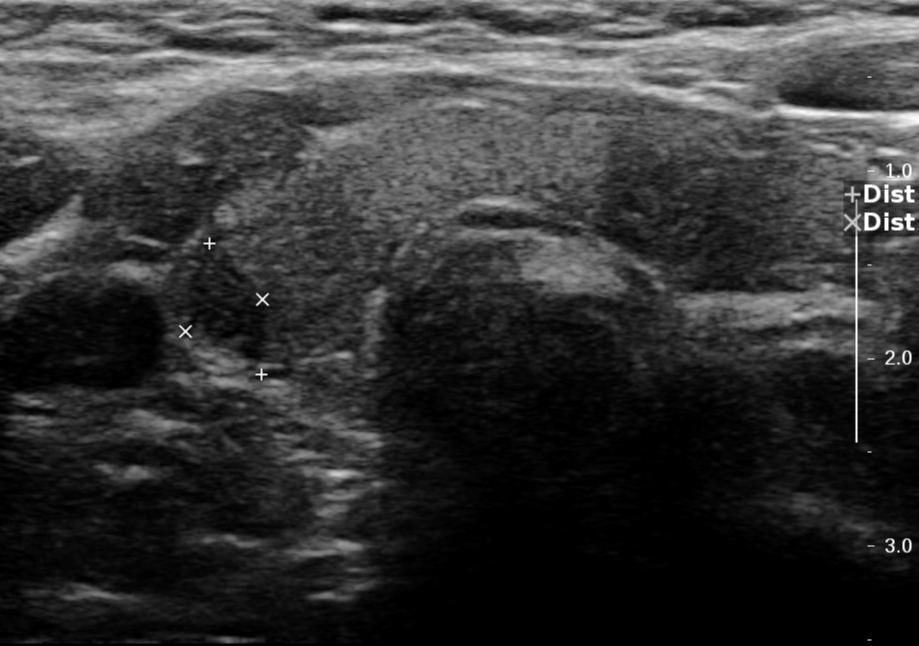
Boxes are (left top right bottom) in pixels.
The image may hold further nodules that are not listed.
Grey-scale thyroid ultrasound image.
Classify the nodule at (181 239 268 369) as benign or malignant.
It was malignant on biopsy.